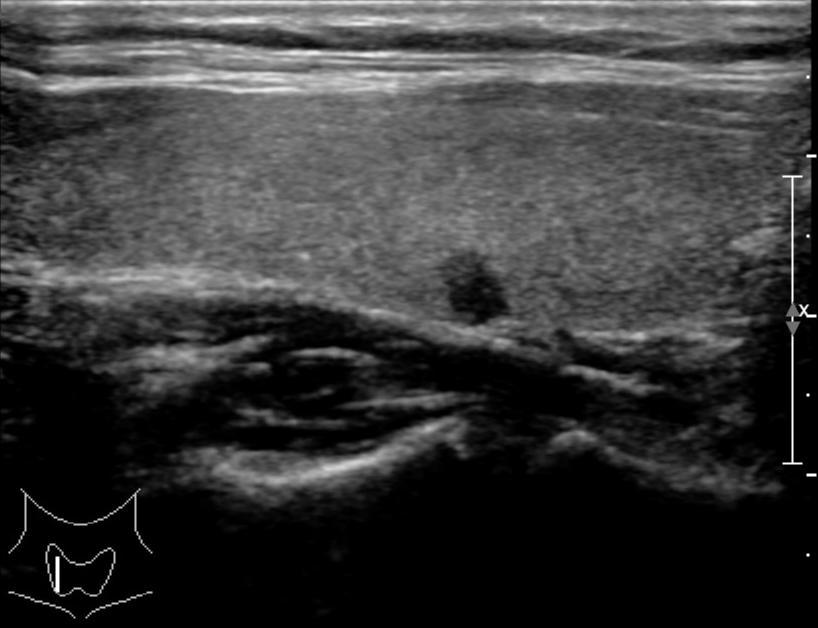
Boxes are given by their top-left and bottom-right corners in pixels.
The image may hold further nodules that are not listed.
Neck ultrasound showing the thyroid, grey scale.
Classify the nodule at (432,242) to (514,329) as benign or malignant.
Biopsy showed a malignant nodule.